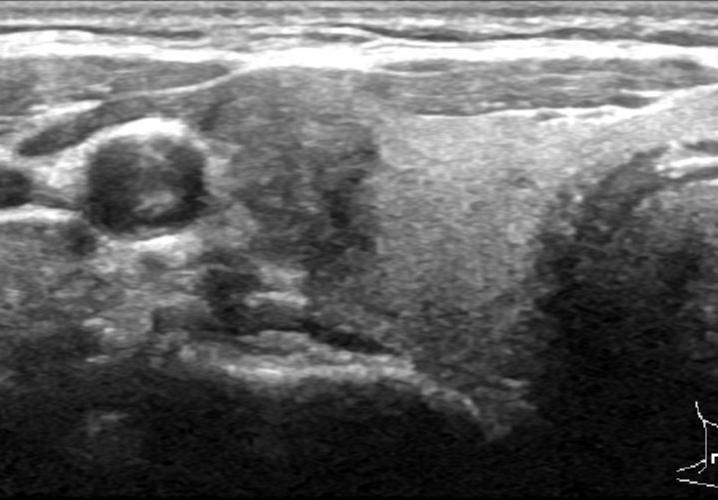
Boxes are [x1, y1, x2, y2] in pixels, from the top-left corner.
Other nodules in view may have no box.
Neck ultrasound showing the thyroid, grey scale.
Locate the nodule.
The nodule is at [196, 83, 390, 295].
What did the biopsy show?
Malignant on biopsy.